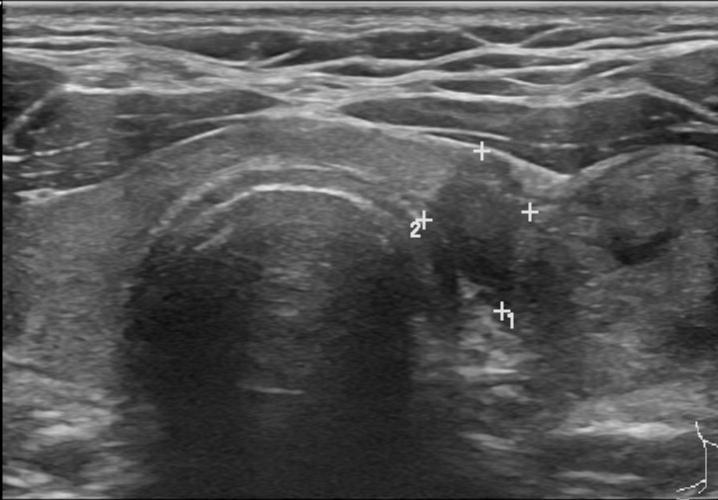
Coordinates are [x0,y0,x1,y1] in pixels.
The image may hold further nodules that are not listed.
Grey-scale thyroid ultrasound image.
{"nodules": [{"box": [429,147,528,301]}], "biopsy": "malignant"}